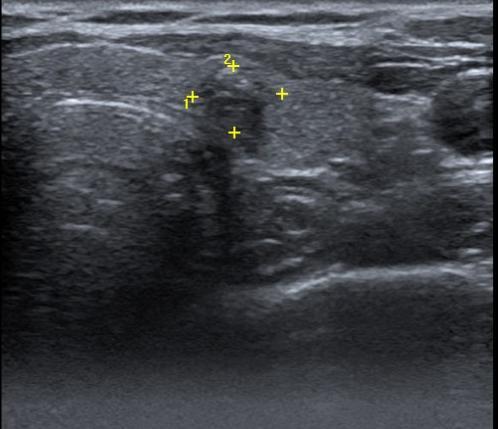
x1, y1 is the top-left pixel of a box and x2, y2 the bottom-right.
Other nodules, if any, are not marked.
B-mode ultrasound of the thyroid.
At (x1=196 y1=68 x2=269 y2=131) there is a thyroid nodule that proved malignant on biopsy.